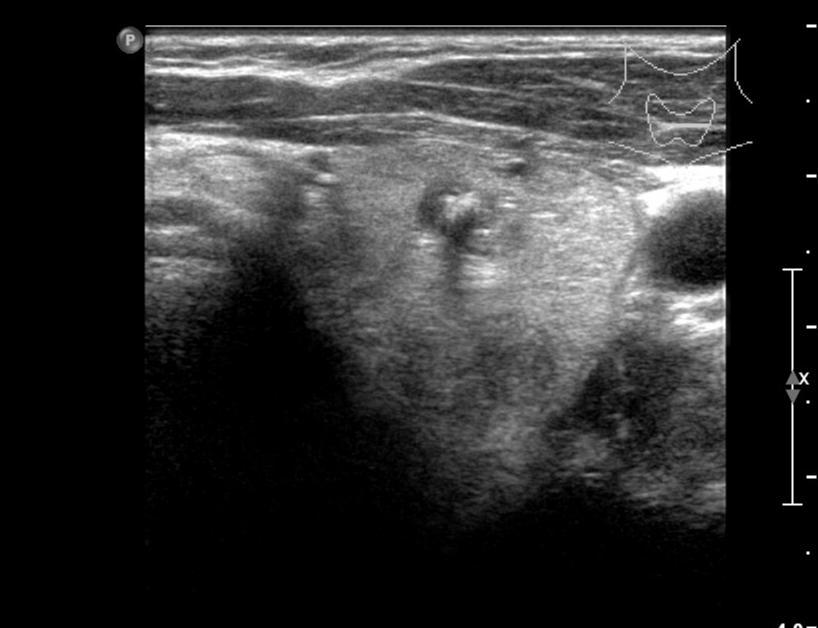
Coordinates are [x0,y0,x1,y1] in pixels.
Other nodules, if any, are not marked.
Thyroid sonogram, B-mode.
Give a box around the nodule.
At [409,164,502,251].
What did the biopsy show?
Malignant.